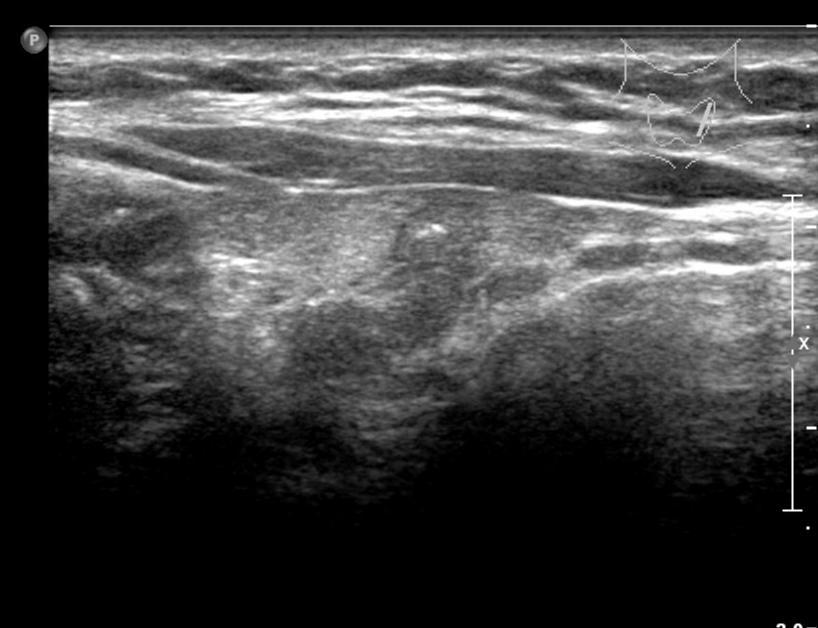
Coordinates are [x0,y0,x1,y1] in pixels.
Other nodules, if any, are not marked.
This is a B-mode ultrasound image of the thyroid gland.
{"nodules": [{"box": [385,197,482,272]}], "biopsy": "malignant"}